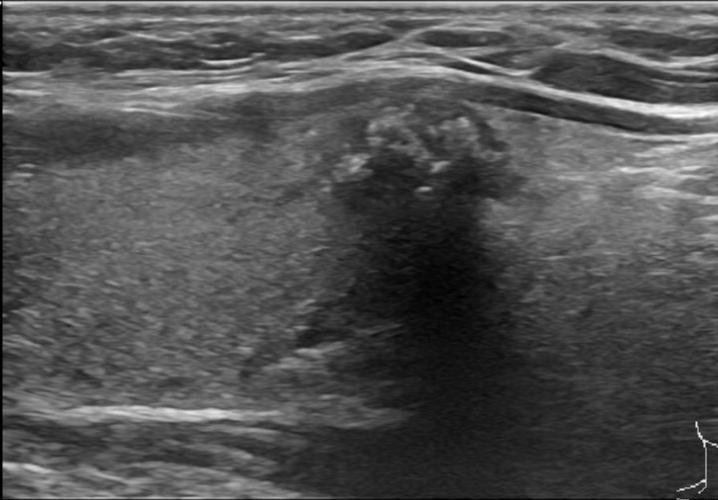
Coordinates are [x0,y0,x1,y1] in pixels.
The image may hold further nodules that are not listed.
B-mode ultrasound of the thyroid.
A malignant thyroid nodule, confirmed by biopsy, at [308,97,522,218]. Its width is about a third of the image's.